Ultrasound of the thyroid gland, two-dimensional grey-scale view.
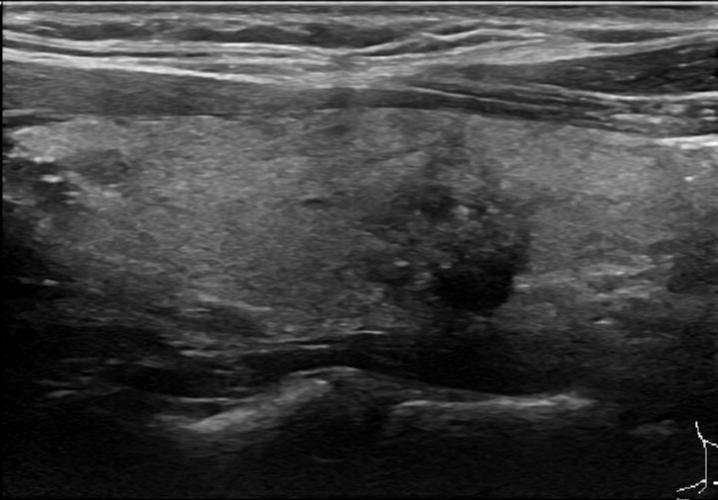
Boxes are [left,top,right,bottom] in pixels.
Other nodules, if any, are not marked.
{"nodules": [{"box": [351,135,540,323]}], "biopsy": "malignant"}